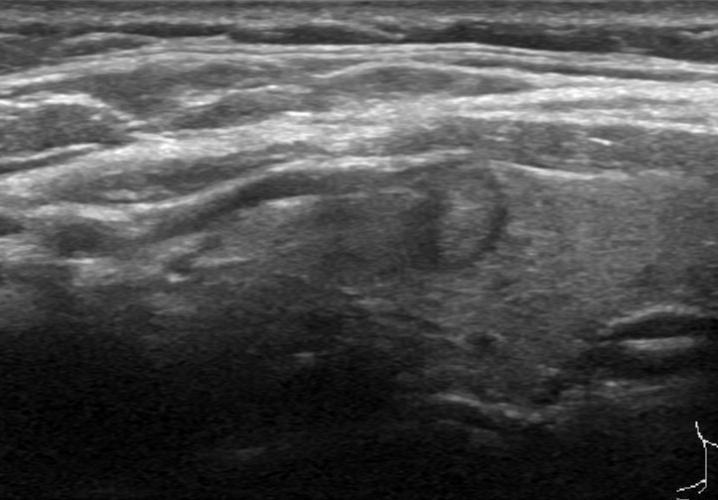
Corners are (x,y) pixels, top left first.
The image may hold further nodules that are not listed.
B-mode ultrasound of the thyroid.
Findings: The nodule is at (398,159) to (513,282).
Pathology: Malignant.